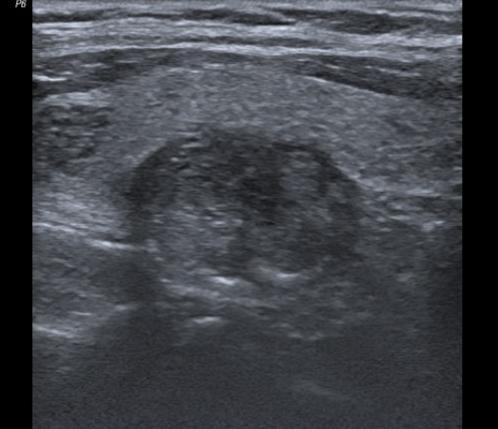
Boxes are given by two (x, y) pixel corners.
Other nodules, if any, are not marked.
Thyroid sonogram, B-mode.
At (120, 121)-(366, 300) there is a thyroid nodule that proved malignant on biopsy. It spans about half of the image width.